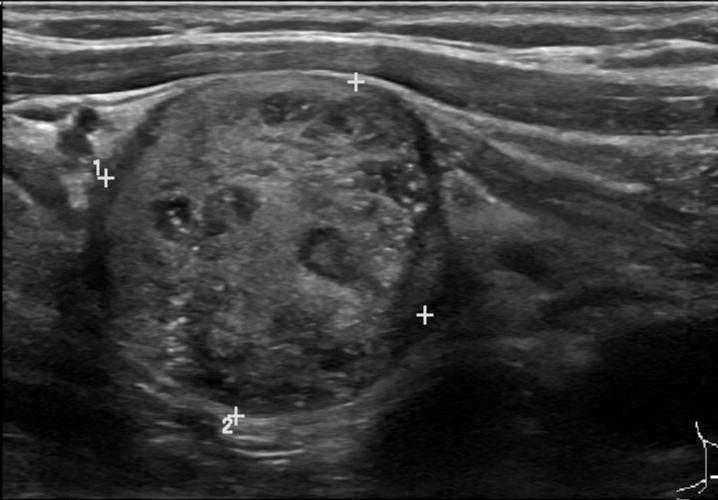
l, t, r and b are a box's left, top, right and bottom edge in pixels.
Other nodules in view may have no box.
Still image from a thyroid ultrasound examination.
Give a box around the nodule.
(l=102, t=69, r=440, b=422)
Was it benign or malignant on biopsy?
It was malignant on biopsy.